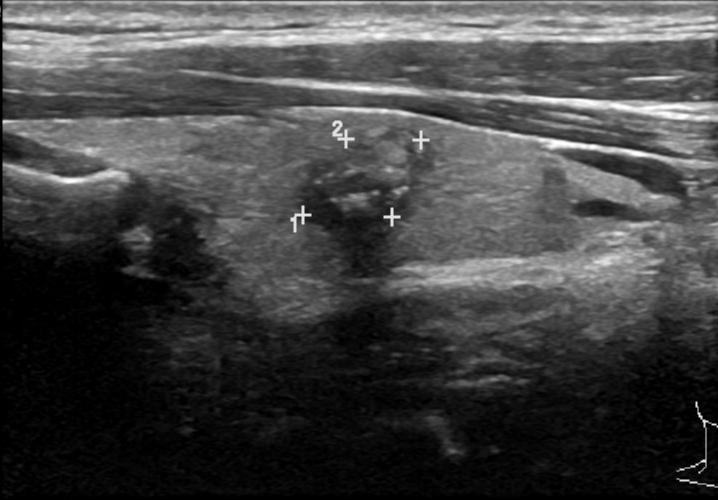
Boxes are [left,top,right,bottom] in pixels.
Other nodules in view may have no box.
Grey-scale thyroid ultrasound image.
The nodule is at [296,136,433,233]. It spans about a fifth of the image width. The biopsy-confirmed diagnosis is malignant.